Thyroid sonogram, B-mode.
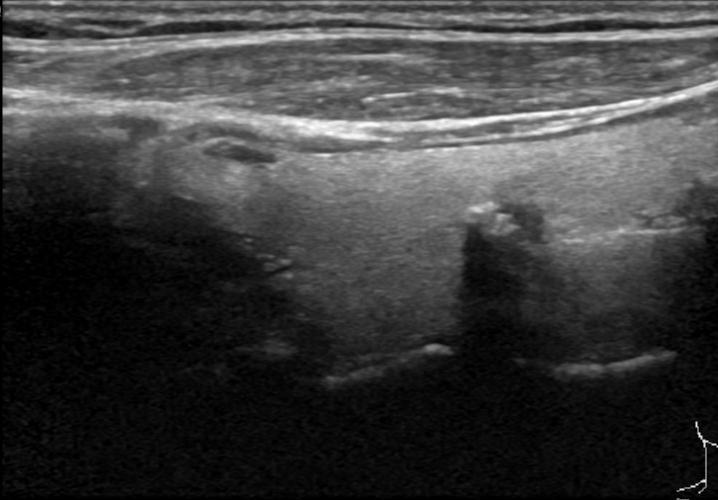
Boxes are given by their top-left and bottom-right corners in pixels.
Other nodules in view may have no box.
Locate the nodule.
At (452,190) to (546,256).
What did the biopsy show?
Malignant on biopsy.